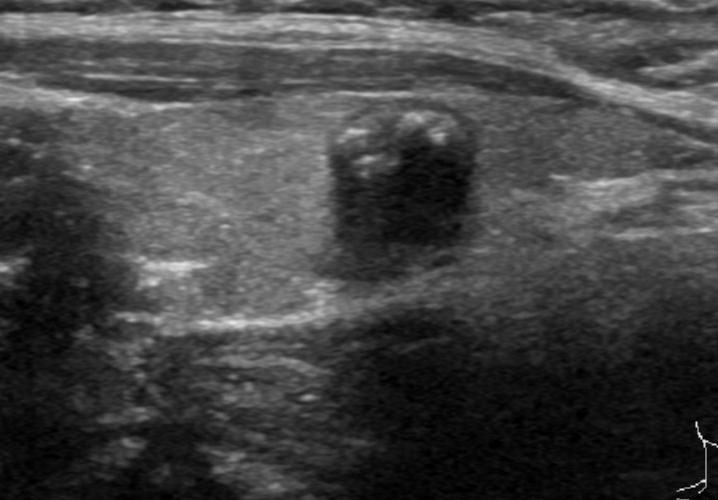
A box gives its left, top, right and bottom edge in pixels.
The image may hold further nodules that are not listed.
Ultrasound of the thyroid gland, two-dimensional grey-scale view.
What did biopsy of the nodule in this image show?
It was malignant on biopsy.
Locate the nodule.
[313, 94, 477, 183]